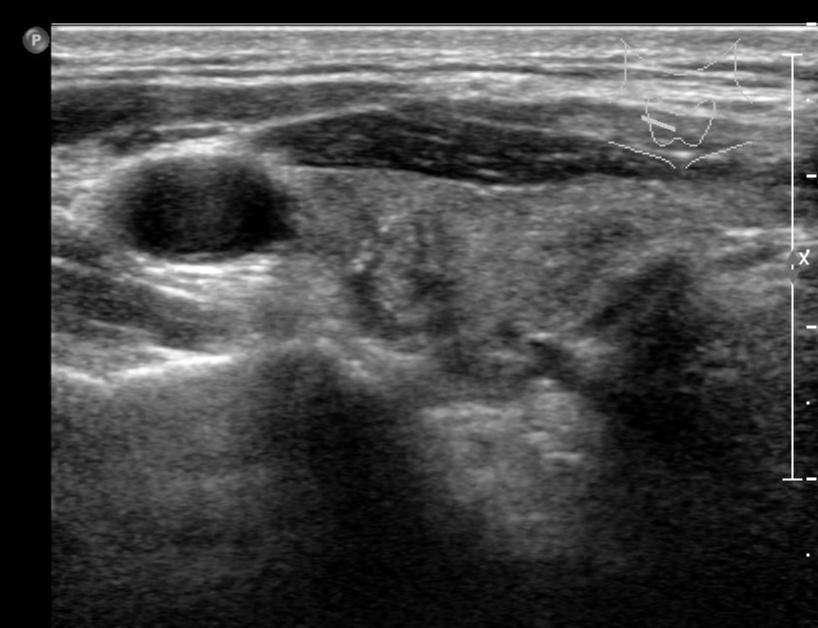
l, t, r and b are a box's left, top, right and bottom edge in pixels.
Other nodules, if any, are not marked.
Ultrasound of the thyroid gland, two-dimensional grey-scale view.
FINDINGS
A thyroid nodule occupies (l=344, t=194, r=472, b=349). It spans about a sixth of the image width.
BIOPSY
Malignant nodule.